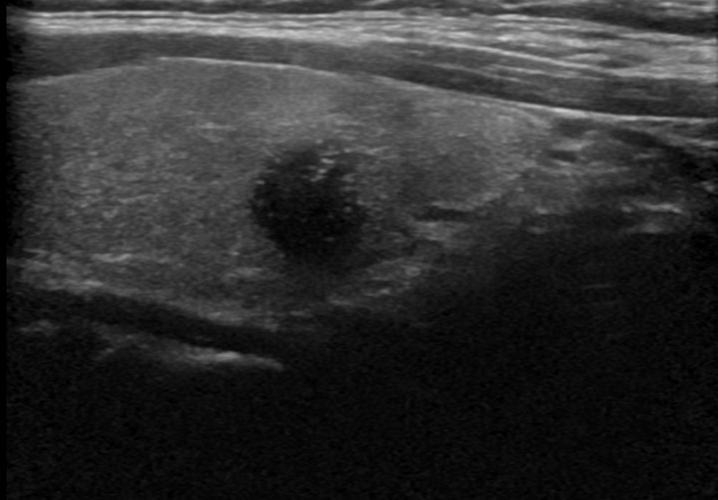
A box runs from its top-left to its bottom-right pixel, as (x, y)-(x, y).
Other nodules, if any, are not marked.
Ultrasound of the thyroid gland, two-dimensional grey-scale view.
nodule box: (244, 133)-(376, 272)
biopsy: malignant